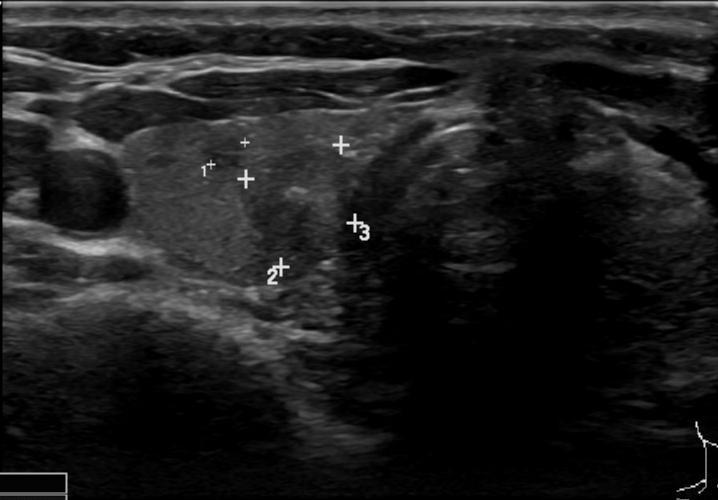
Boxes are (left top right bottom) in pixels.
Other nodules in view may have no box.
B-mode ultrasound of the thyroid.
There is a thyroid nodule at (245 140 356 274). Malignant on biopsy.